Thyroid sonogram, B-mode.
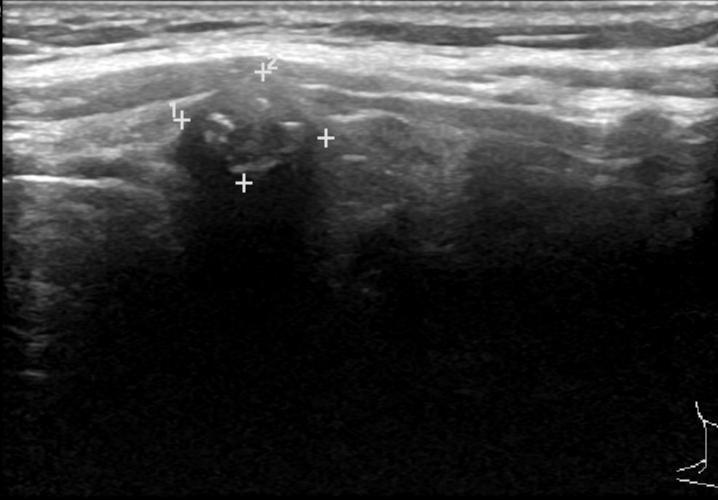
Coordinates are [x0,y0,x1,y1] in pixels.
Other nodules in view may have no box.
At [194,69,318,179] there is a thyroid nodule that proved malignant on biopsy.